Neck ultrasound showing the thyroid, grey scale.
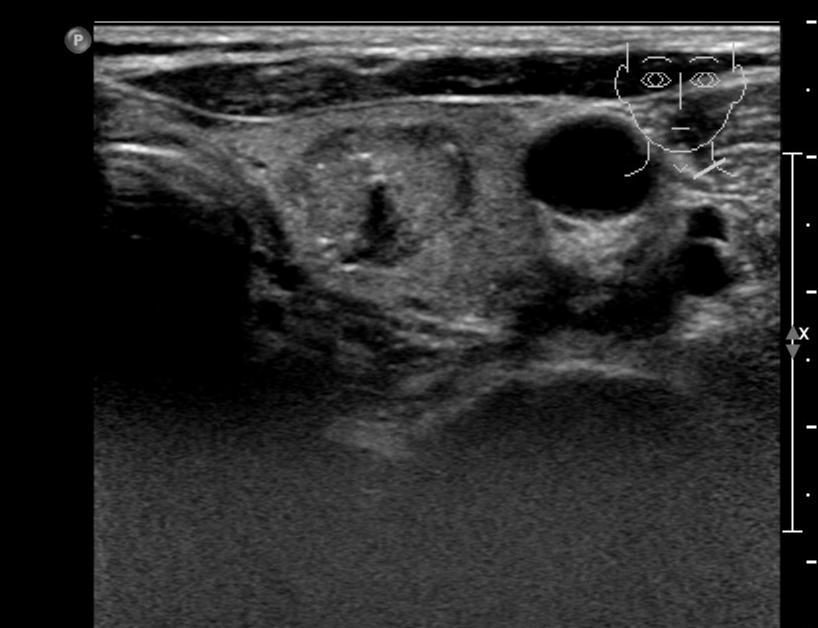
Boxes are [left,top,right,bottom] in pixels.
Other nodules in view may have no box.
There is a thyroid nodule at [274,116,488,273]. It spans about a quarter of the image width. Biopsy result: benign.